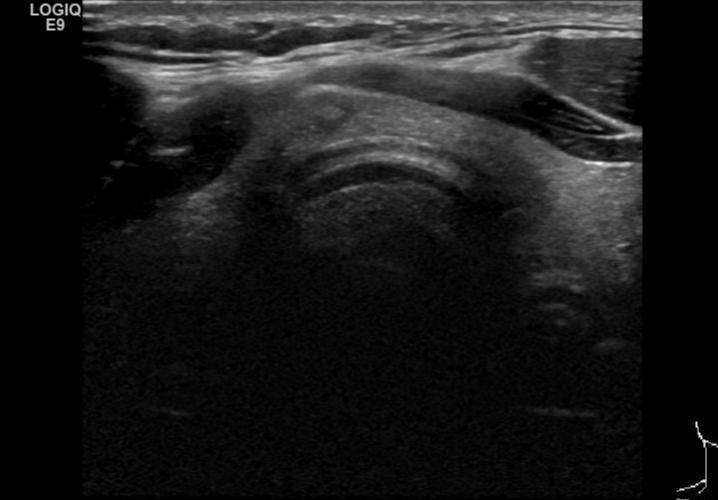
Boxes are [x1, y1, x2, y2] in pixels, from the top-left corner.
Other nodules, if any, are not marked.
B-mode ultrasound of the thyroid.
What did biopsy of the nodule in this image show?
Malignant.
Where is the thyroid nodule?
[298, 87, 361, 131]